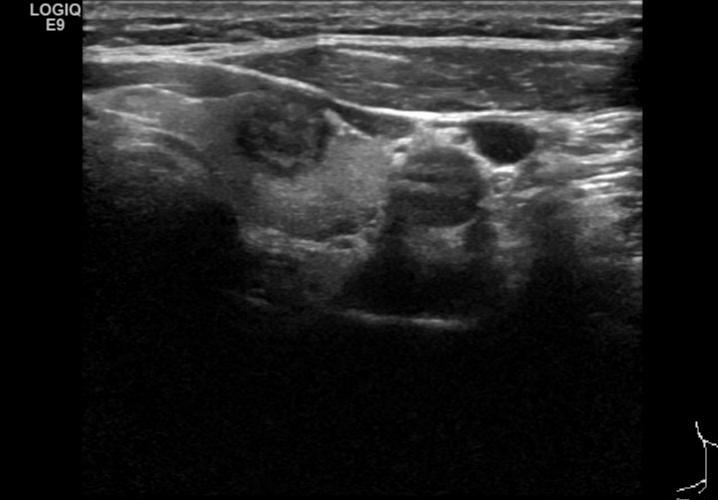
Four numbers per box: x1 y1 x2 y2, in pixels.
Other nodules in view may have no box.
B-mode thyroid ultrasound.
A thyroid nodule occupies (227 79 335 182). The biopsy-confirmed diagnosis is malignant.